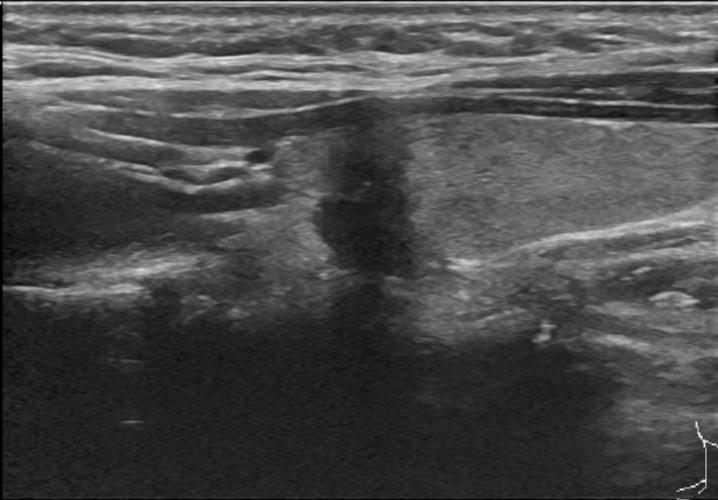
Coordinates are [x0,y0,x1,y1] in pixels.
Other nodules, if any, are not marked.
Neck ultrasound showing the thyroid, grey scale.
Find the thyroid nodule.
[305,163,432,296]
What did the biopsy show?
Malignant.